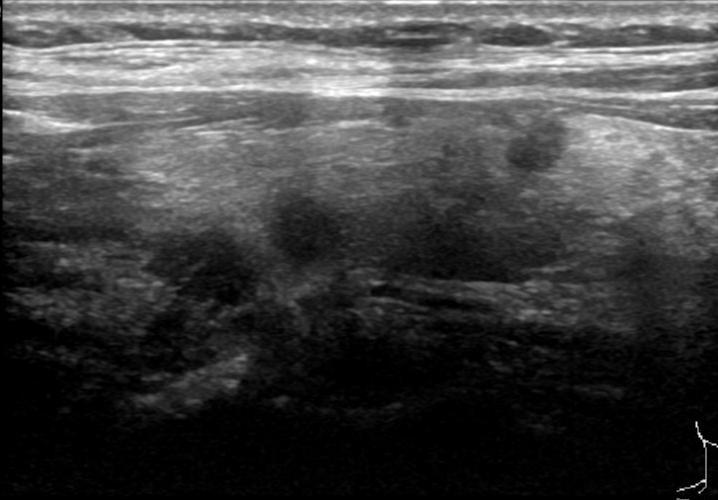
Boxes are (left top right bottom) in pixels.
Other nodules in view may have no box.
Grey-scale thyroid ultrasound image.
Nodule: (257 179 341 276)
Biopsy result: malignant